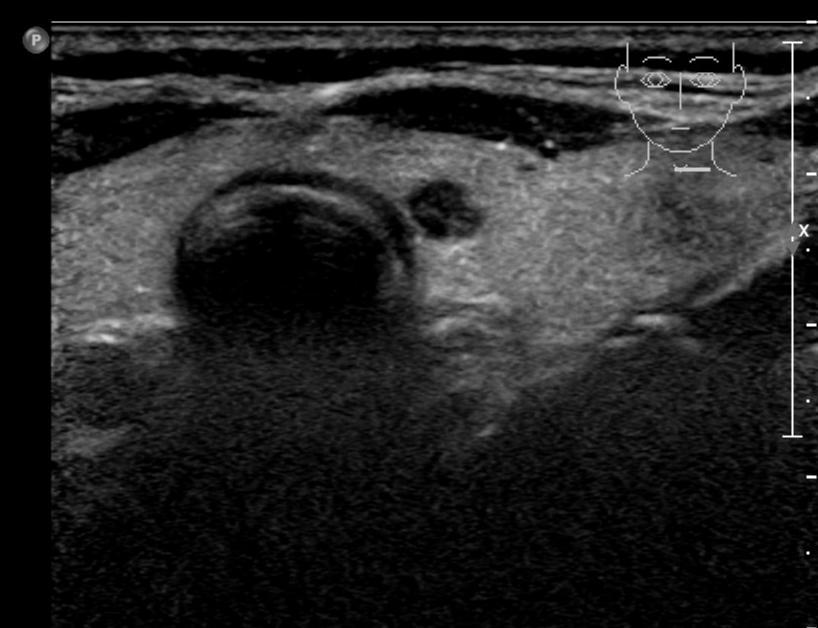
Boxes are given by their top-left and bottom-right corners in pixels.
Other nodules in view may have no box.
B-mode thyroid ultrasound.
FINDINGS
The nodule is at (398,171) to (498,261). It spans about an eighth of the image width.
BIOPSY
Benign.